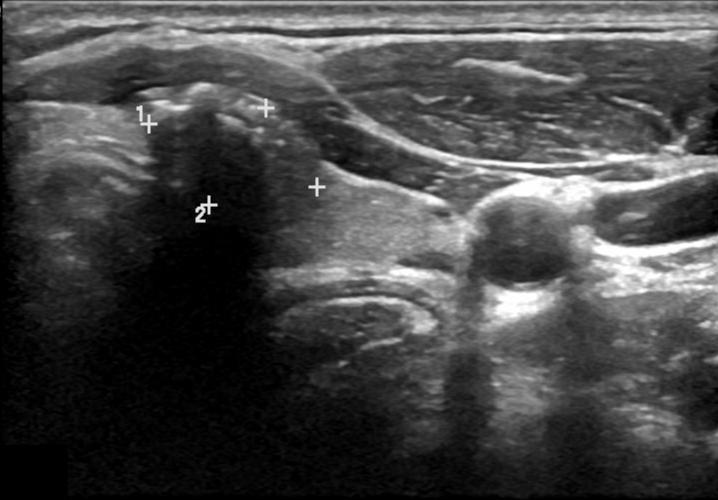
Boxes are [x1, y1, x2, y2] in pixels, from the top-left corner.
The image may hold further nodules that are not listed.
Still image from a thyroid ultrasound examination.
Pathology: malignant
Location: [151, 85, 320, 228]